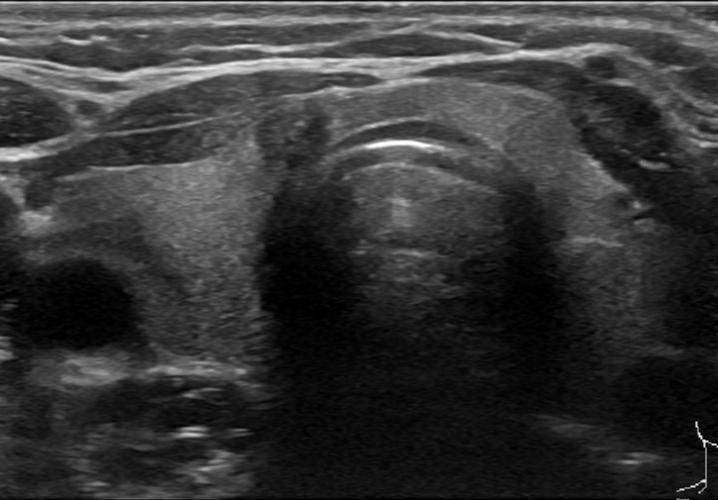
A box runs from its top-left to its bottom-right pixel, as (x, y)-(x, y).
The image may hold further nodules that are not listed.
Grey-scale thyroid ultrasound image.
Finding: A nodule lies at (251, 95)-(342, 179).
Outcome: Malignant nodule.